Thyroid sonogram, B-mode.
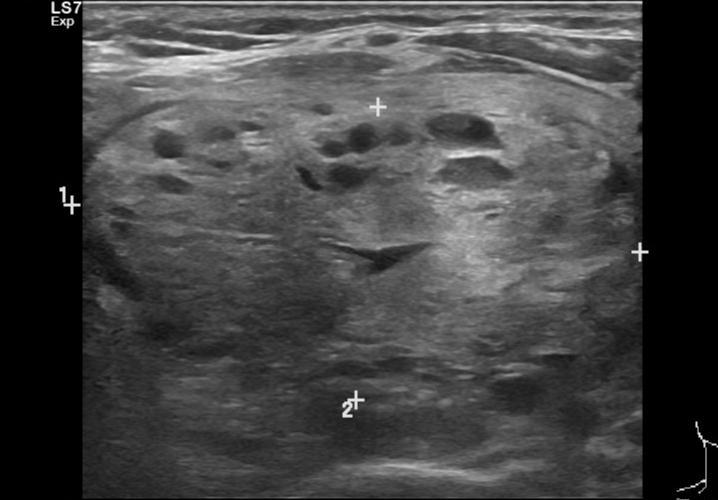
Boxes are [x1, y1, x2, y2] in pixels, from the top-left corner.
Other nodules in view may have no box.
Thyroid nodule at [90, 86, 635, 391]. Its width is about three quarters of the image's. Benign on biopsy.